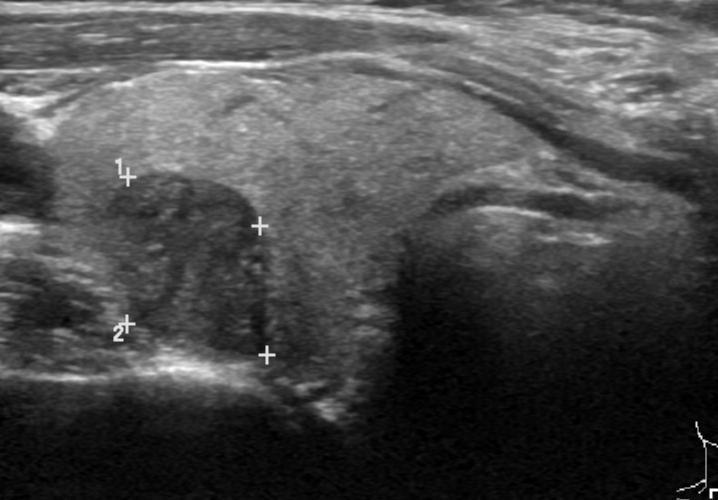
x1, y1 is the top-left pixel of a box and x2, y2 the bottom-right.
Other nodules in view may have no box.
Ultrasound of the thyroid gland, two-dimensional grey-scale view.
Biopsy-proven malignant nodule at (x1=100 y1=174 x2=272 y2=360).